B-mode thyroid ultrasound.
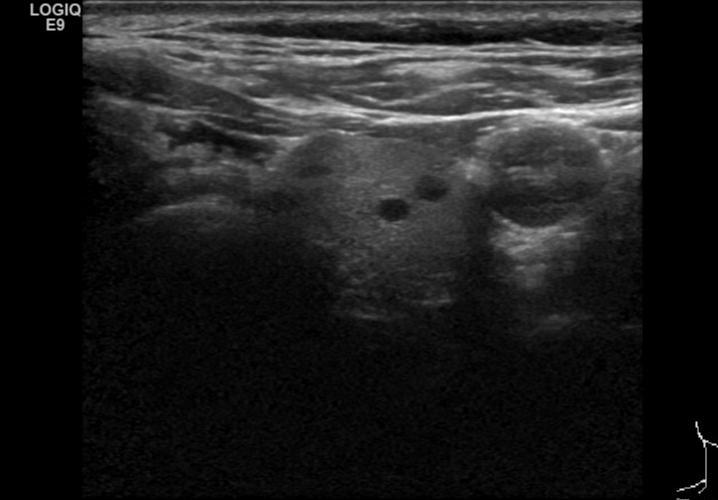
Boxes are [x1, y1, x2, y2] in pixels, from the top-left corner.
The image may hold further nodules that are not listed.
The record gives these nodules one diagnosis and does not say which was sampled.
Two nodules are marked, from left to right: [372, 193, 413, 226]; [405, 165, 456, 210]. The diagnosis recorded for this image is benign.